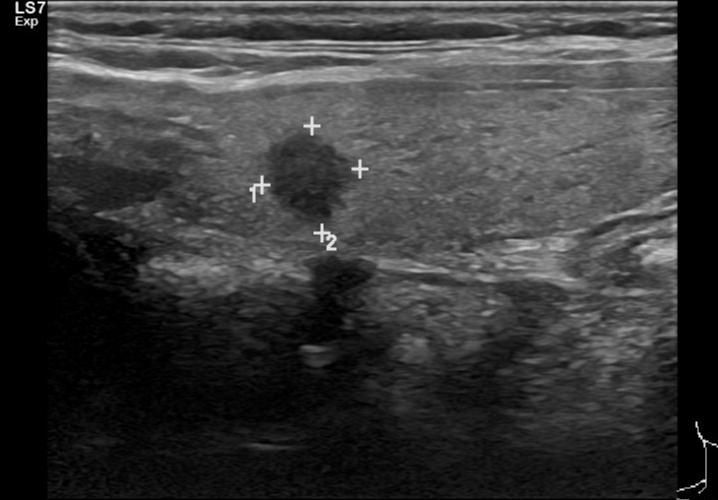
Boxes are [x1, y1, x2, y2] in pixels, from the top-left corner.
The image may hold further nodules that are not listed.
B-mode ultrasound of the thyroid.
Location: [263, 130, 352, 227]
Pathology: malignant